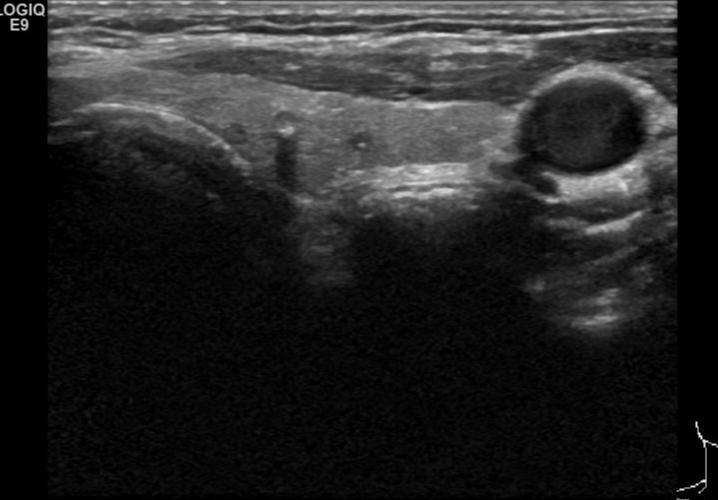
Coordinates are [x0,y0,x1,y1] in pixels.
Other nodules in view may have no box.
B-mode thyroid ultrasound.
A thyroid nodule occupies [265,106,300,147]. Biopsy result: malignant.